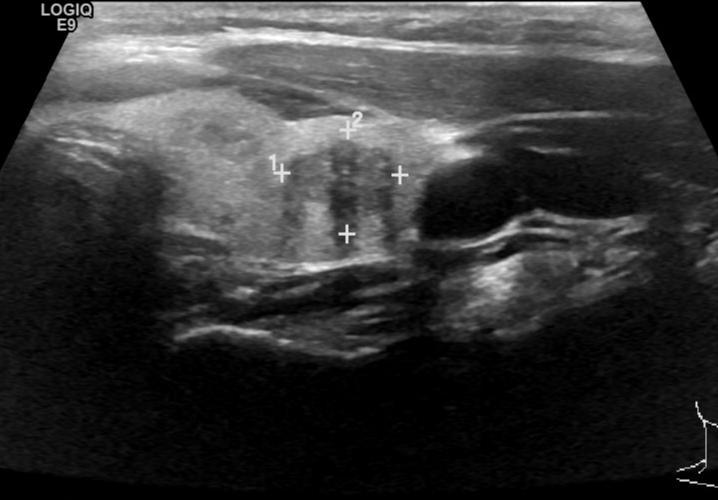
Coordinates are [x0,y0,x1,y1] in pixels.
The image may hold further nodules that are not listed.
B-mode thyroid ultrasound.
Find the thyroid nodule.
At [285,134,400,218].
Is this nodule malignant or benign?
It was malignant on biopsy.